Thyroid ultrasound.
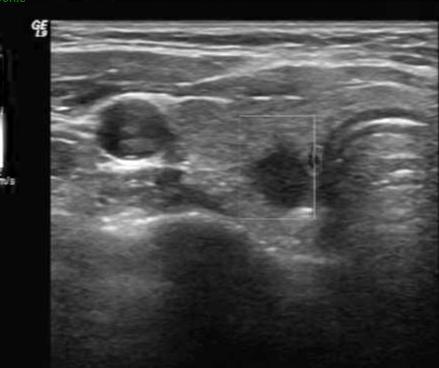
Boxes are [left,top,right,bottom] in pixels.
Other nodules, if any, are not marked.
Malignant nodule (biopsy-confirmed): [236,134,311,217].